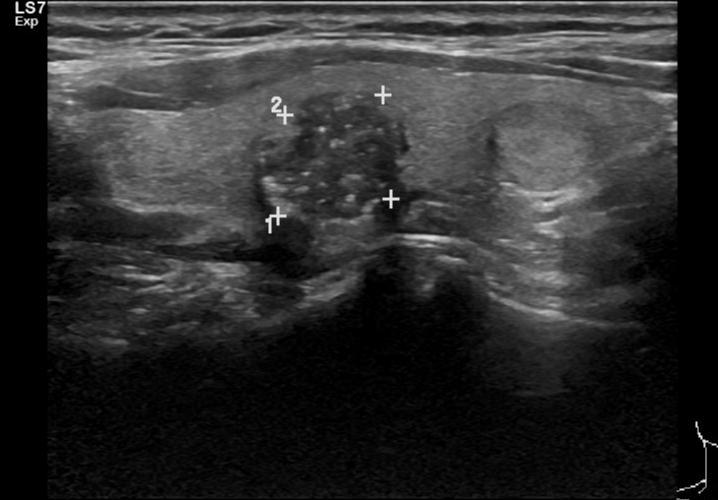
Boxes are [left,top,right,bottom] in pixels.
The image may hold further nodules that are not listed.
This is a B-mode ultrasound image of the thyroid gland.
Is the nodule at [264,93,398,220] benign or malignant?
It was malignant on biopsy.